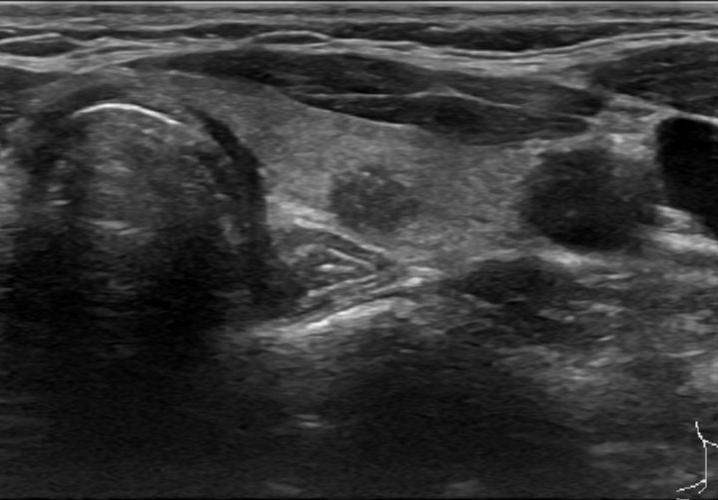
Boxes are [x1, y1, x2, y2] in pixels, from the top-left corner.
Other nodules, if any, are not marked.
Grey-scale thyroid ultrasound image.
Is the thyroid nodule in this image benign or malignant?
Malignant on biopsy.
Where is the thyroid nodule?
At [322, 159, 426, 234].